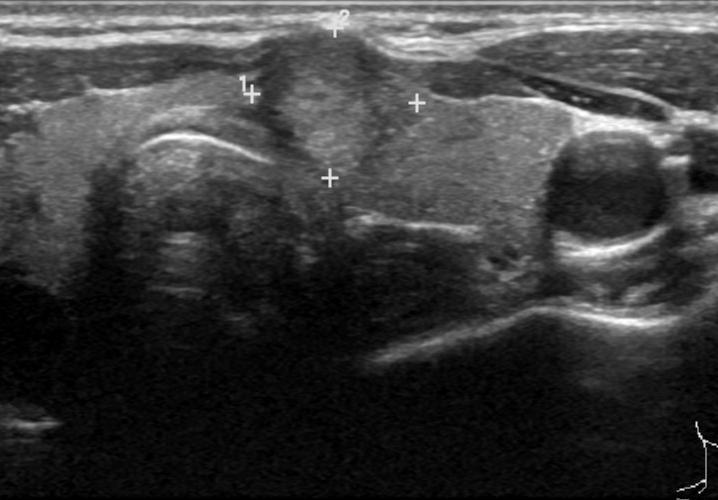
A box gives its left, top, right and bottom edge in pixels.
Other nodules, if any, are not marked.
Grey-scale thyroid ultrasound image.
A thyroid nodule is seen at [260, 21, 412, 176]. Biopsy result: malignant.